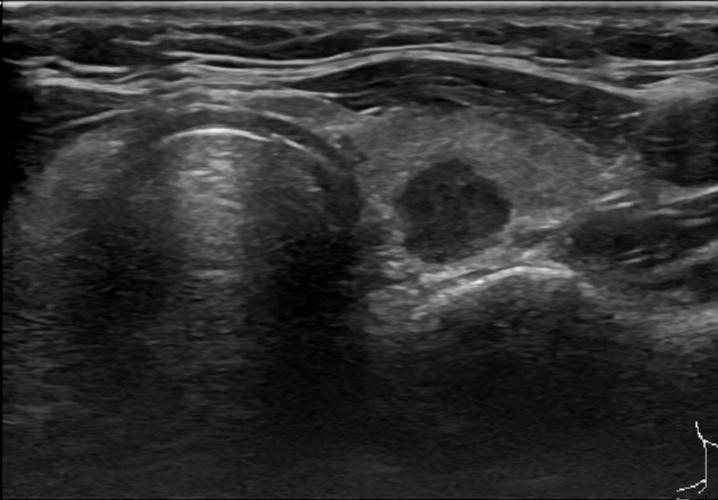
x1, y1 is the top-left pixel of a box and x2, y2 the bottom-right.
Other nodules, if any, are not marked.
Neck ultrasound showing the thyroid, grey scale.
Thyroid nodule at (x1=384 y1=143 x2=526 y2=267). It spans about a fifth of the image width. Biopsy result: malignant.